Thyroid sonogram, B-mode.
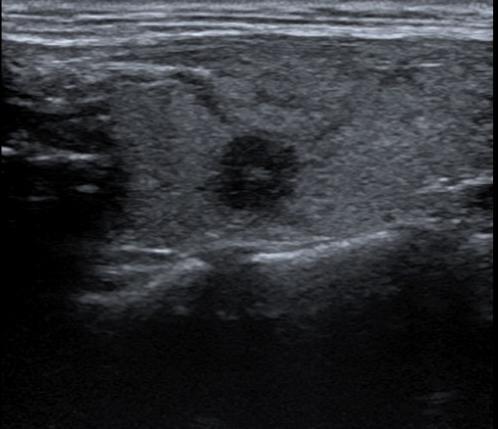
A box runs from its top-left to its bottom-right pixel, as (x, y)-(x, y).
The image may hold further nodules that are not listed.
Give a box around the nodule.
At (208, 130)-(304, 219).
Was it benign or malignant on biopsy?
Malignant on biopsy.